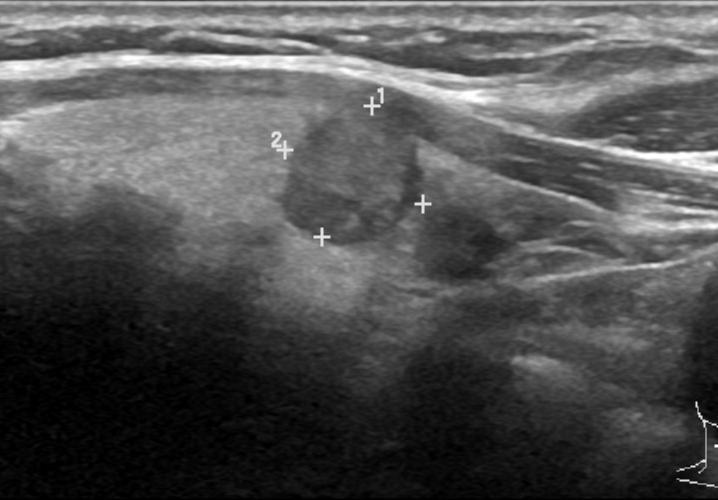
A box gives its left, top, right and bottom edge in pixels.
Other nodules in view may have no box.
Thyroid sonogram, B-mode.
Nodule: [282, 94, 421, 239]
Biopsy result: malignant